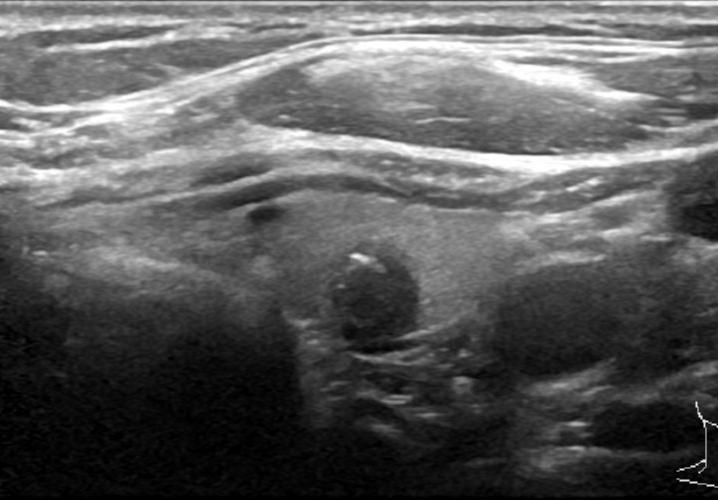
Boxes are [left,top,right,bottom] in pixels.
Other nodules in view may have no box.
Ultrasound of the thyroid gland, two-dimensional grey-scale view.
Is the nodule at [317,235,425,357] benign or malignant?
Biopsy showed a malignant nodule.